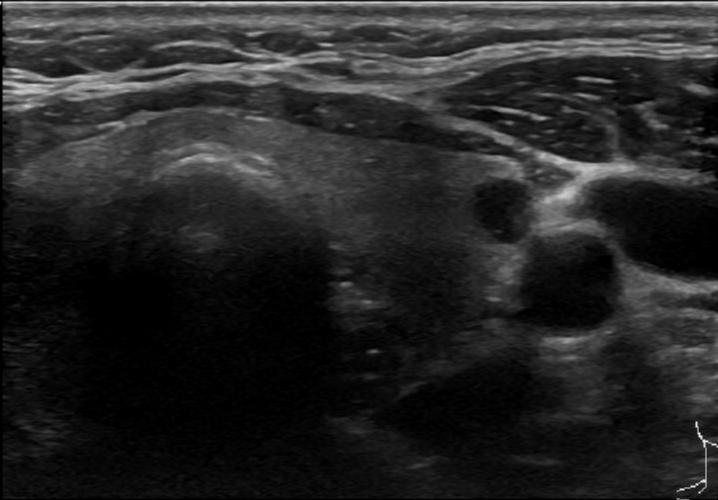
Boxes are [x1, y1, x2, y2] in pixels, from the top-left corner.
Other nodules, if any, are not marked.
Thyroid sonogram, B-mode.
{"nodules": [{"box": [464, 169, 542, 247]}], "biopsy": "benign"}